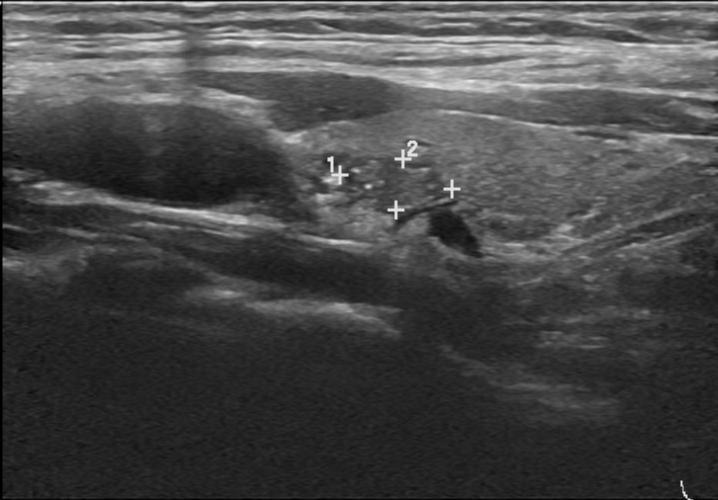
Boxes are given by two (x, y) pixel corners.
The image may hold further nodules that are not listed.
Thyroid sonogram, B-mode.
A thyroid nodule occupies (344, 154)-(449, 211). Its width is about a sixth of the image's. Biopsy showed it to be malignant.